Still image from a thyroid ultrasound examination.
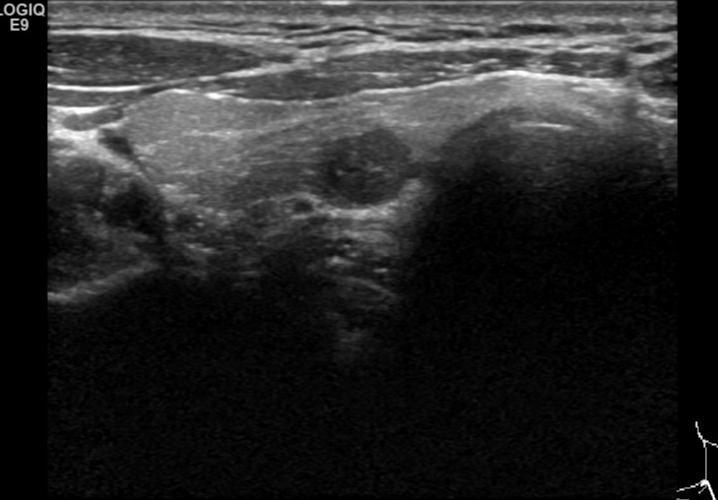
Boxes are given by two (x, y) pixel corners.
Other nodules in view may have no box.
At (302, 118)-(420, 213) there is a thyroid nodule that proved malignant on biopsy.